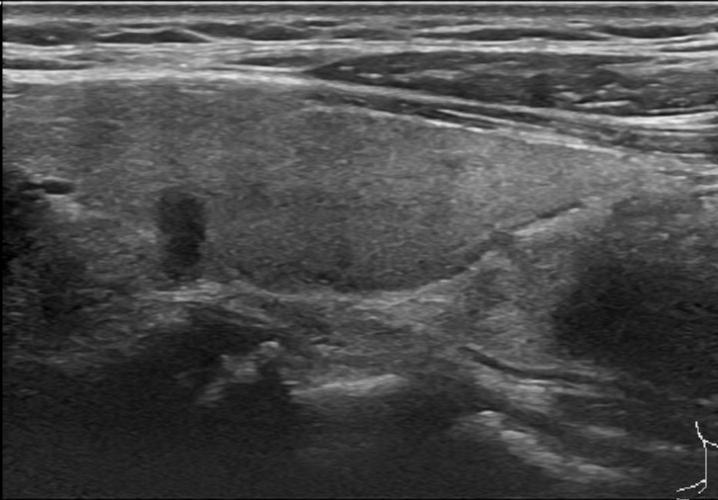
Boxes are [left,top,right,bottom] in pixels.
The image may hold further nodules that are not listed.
Grey-scale thyroid ultrasound image.
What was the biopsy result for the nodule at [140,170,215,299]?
Malignant on biopsy.